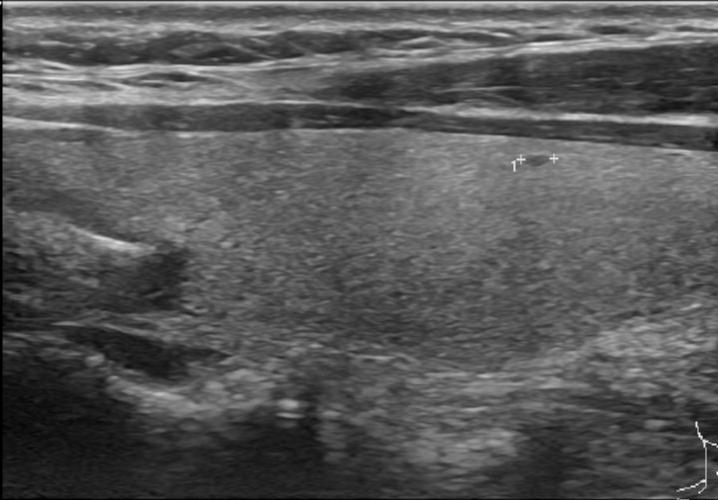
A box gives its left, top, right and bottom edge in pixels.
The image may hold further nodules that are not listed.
Grey-scale thyroid ultrasound image.
Findings: A thyroid nodule is seen at [517, 146, 551, 172].
Pathology: Benign.